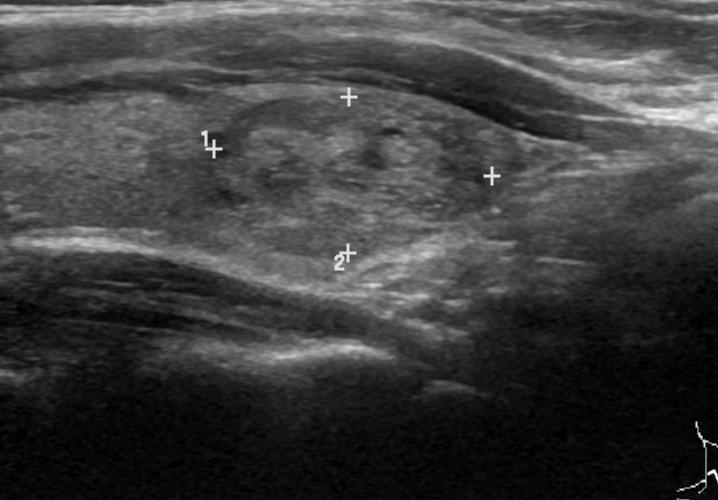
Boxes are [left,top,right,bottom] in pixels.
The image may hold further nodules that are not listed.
Thyroid sonogram, B-mode.
Location: [215,101,485,254]
Pathology: benign